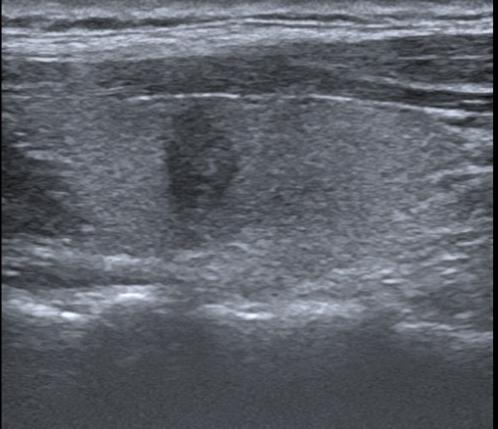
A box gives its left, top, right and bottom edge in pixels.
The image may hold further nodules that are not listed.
B-mode ultrasound of the thyroid.
Findings: The nodule is at [160, 93, 243, 219]. Its width is about a sixth of the image's.
Pathology: Malignant nodule.